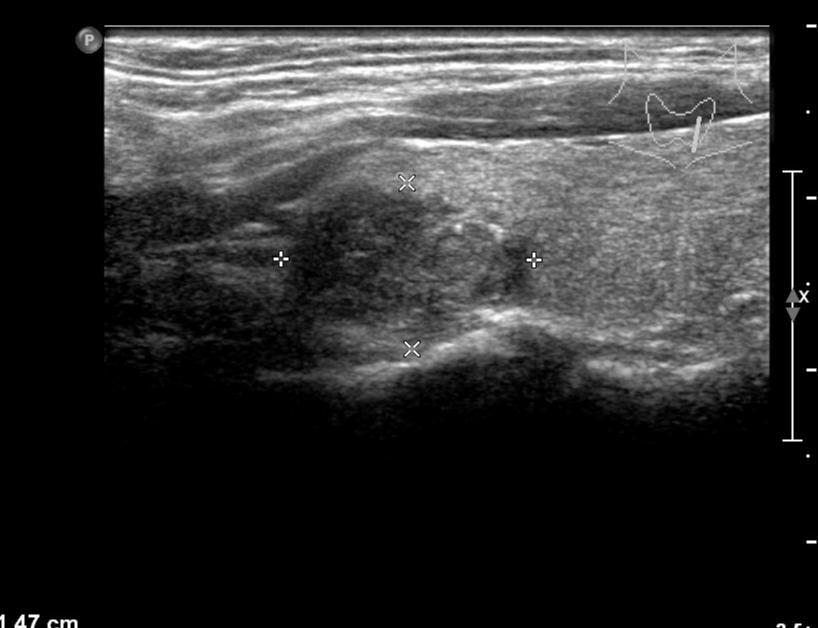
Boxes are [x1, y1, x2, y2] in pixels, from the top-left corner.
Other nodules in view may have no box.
Grey-scale thyroid ultrasound image.
nodule box: [290, 177, 527, 338]
biopsy: malignant